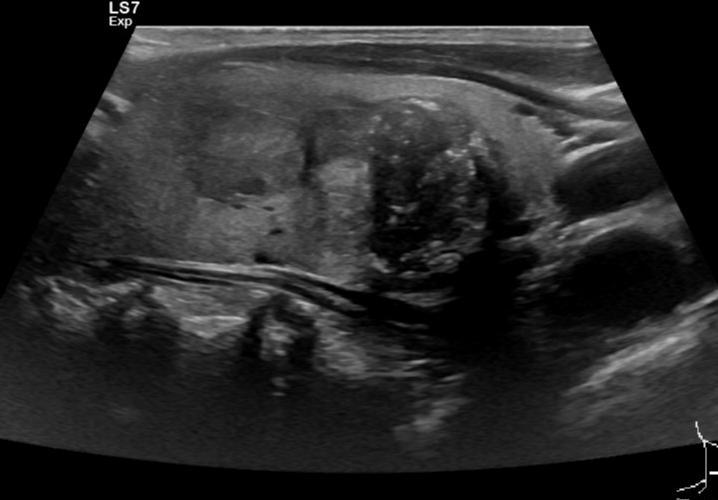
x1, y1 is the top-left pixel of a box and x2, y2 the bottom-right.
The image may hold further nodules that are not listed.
B-mode ultrasound of the thyroid.
The nodule is at (x1=349 y1=85 x2=525 y2=289). It spans about a quarter of the image width. The biopsy-confirmed diagnosis is malignant.